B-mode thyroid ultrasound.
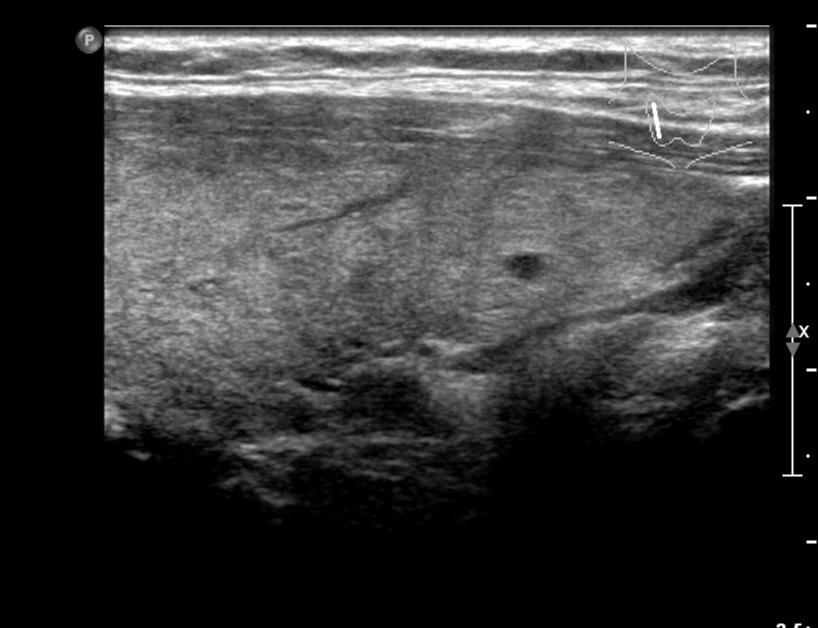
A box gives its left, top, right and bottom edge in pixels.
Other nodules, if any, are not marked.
Thyroid nodule at [488, 243, 554, 294]. Biopsy confirmed a benign nodule.